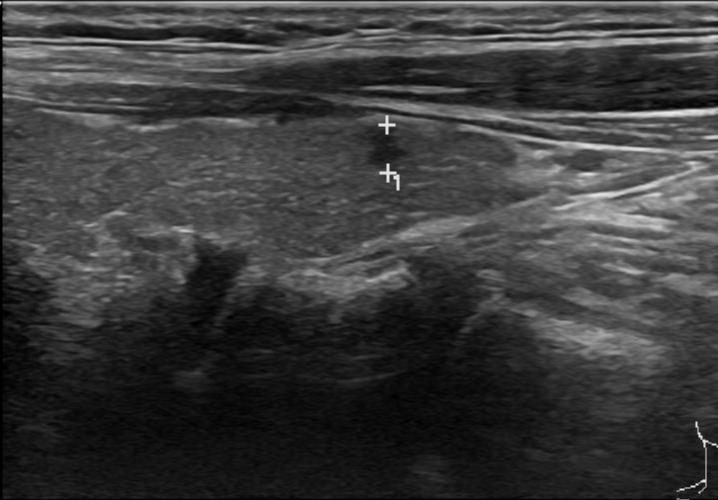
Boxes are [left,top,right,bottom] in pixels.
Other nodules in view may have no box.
Ultrasound of the thyroid gland, two-dimensional grey-scale view.
Nodule: [362,125,401,179]
Biopsy result: malignant